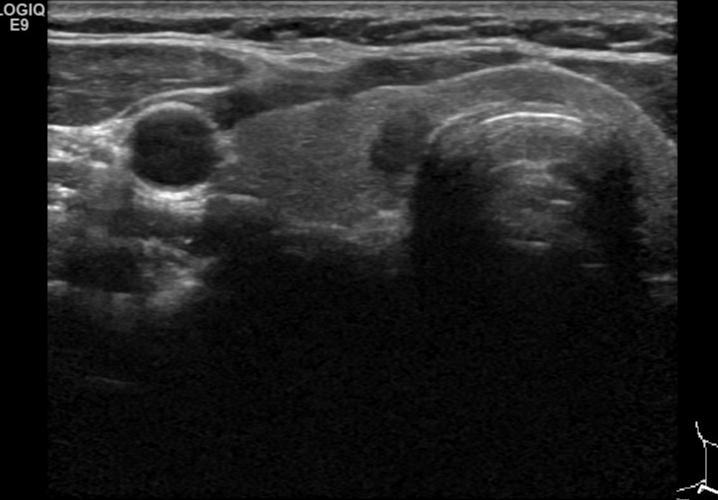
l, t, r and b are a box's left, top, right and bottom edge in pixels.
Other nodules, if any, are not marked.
Ultrasound of the thyroid gland, two-dimensional grey-scale view.
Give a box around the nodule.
(l=362, t=101, r=433, b=178)
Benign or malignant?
Malignant.